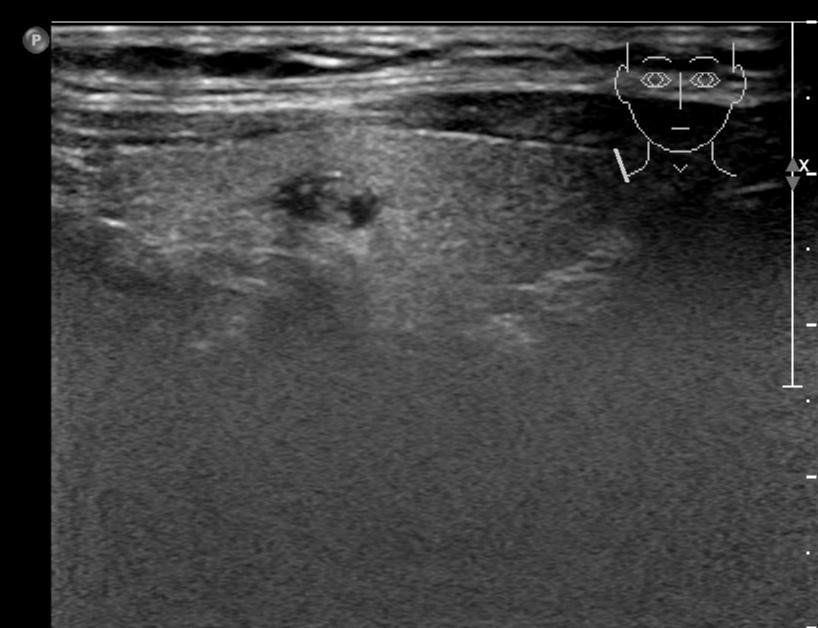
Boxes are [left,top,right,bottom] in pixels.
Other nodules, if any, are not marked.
This is a B-mode ultrasound image of the thyroid gland.
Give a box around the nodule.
The nodule is at [277,165,390,236].
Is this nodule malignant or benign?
Biopsy showed a malignant nodule.